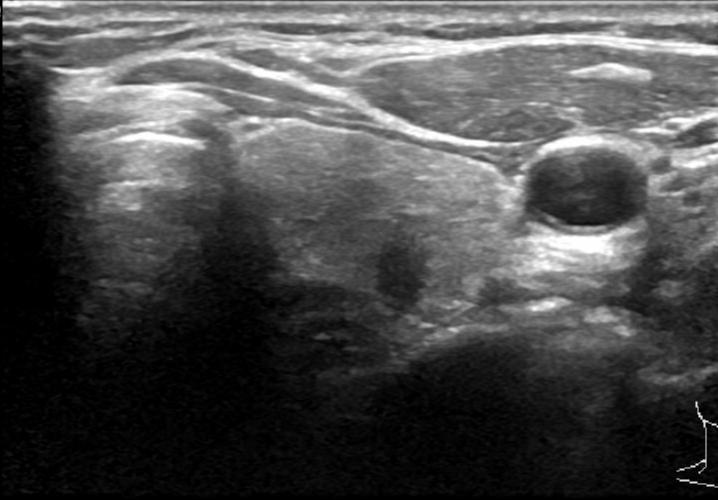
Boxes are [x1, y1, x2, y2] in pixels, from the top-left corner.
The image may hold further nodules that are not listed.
Still image from a thyroid ultrasound examination.
{"nodules": [{"box": [365, 224, 432, 316]}], "biopsy": "malignant"}